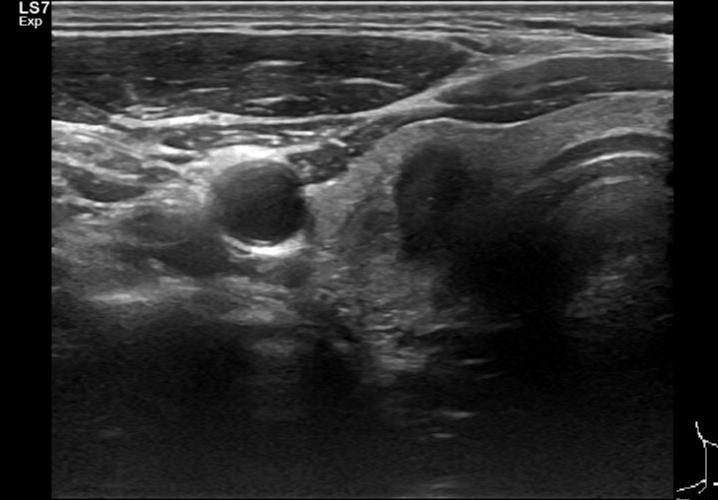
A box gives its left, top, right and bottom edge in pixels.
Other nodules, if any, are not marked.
Ultrasound of the thyroid gland, two-dimensional grey-scale view.
{"nodules": [{"box": [384, 131, 473, 274]}], "biopsy": "malignant"}